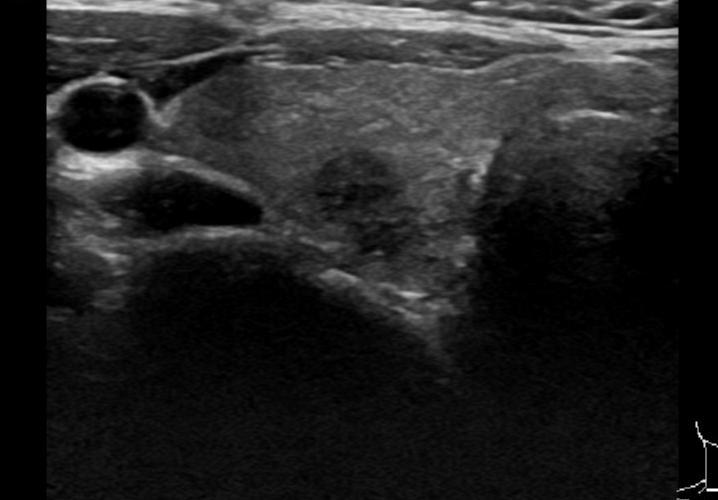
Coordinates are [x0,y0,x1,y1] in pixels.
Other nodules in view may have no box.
Thyroid sonogram, B-mode.
{"nodules": [{"box": [305,138,406,226]}], "biopsy": "malignant"}